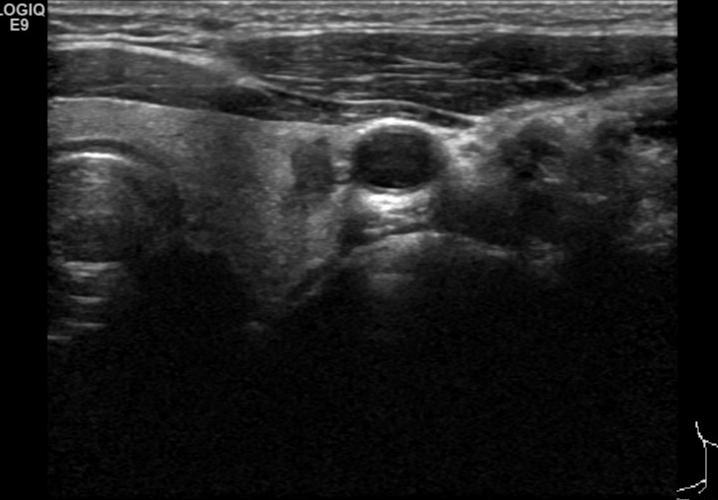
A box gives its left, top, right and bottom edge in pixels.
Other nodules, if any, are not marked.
Ultrasound of the thyroid gland, two-dimensional grey-scale view.
Finding: There is a thyroid nodule at [281, 130, 344, 210].
Outcome: Malignant.